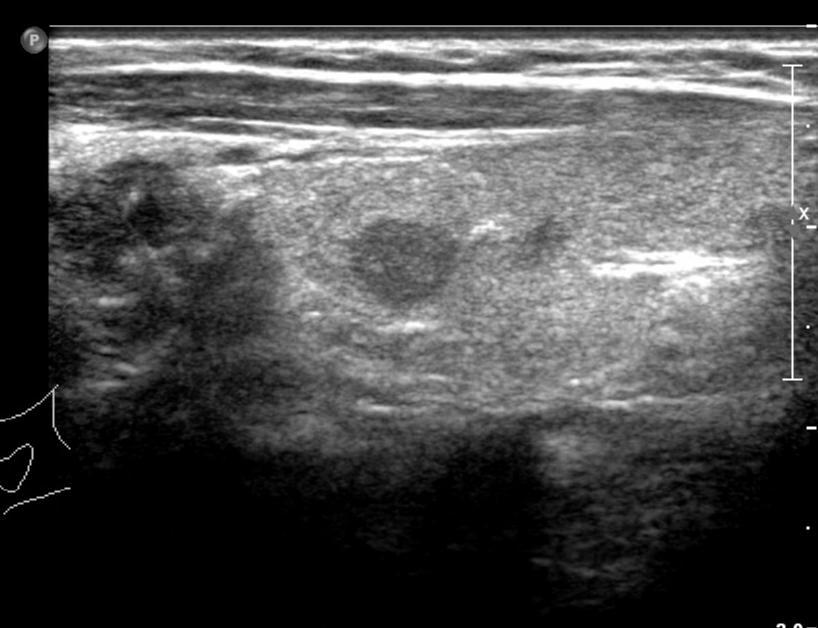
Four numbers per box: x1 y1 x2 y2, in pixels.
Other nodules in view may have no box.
This is a B-mode ultrasound image of the thyroid gland.
The nodule is at (346 202 468 318). Malignant on biopsy.